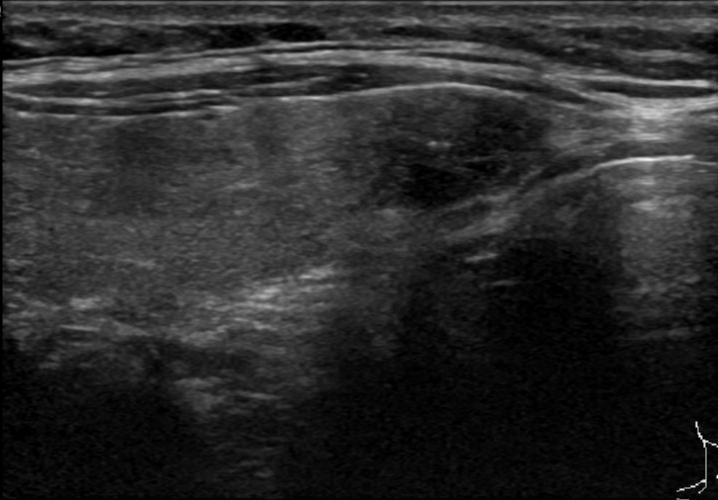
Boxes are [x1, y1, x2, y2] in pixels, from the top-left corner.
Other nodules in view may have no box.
Ultrasound of the thyroid gland, two-dimensional grey-scale view.
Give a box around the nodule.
The nodule is at [357, 83, 566, 212].
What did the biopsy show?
Malignant.